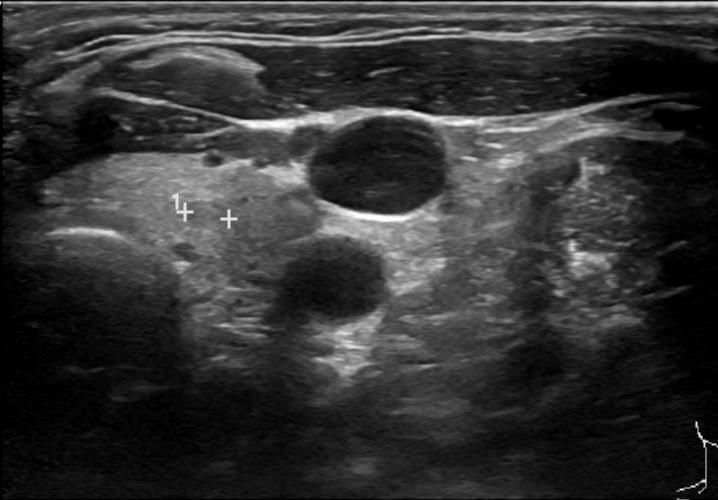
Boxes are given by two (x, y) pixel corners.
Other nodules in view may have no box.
Still image from a thyroid ultrasound examination.
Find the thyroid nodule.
The nodule is at (189, 192)-(225, 238).
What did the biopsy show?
It was benign on biopsy.